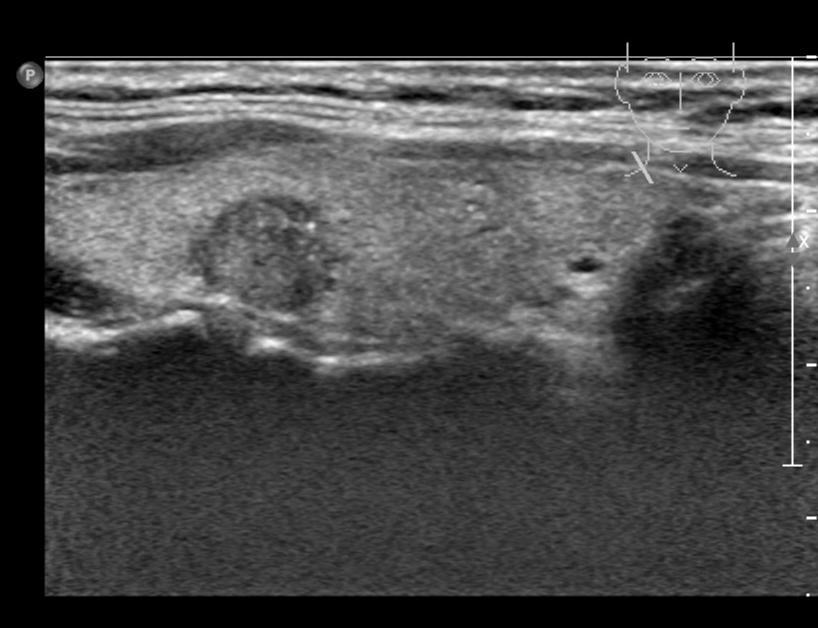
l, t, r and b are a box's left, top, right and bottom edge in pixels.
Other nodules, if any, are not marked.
Grey-scale thyroid ultrasound image.
Malignant nodule (biopsy-confirmed): (l=187, t=177, r=338, b=320). It spans about a fifth of the image width.